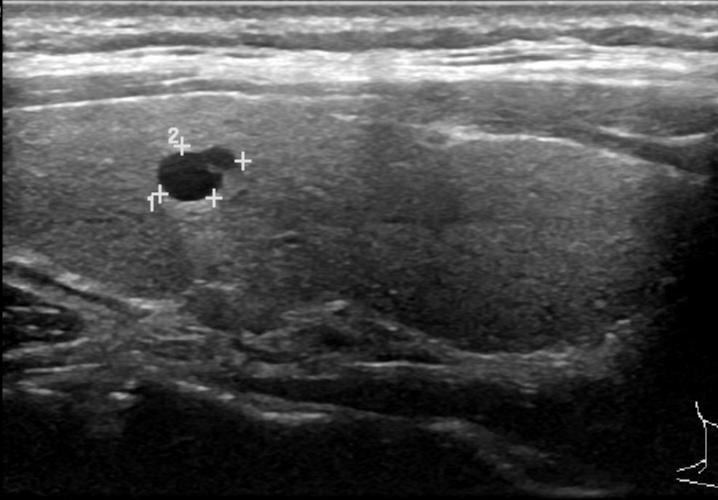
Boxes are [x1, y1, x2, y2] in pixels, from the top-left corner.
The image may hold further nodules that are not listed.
Still image from a thyroid ultrasound examination.
Findings: Thyroid nodule at [155, 150, 220, 199].
Pathology: Benign nodule.